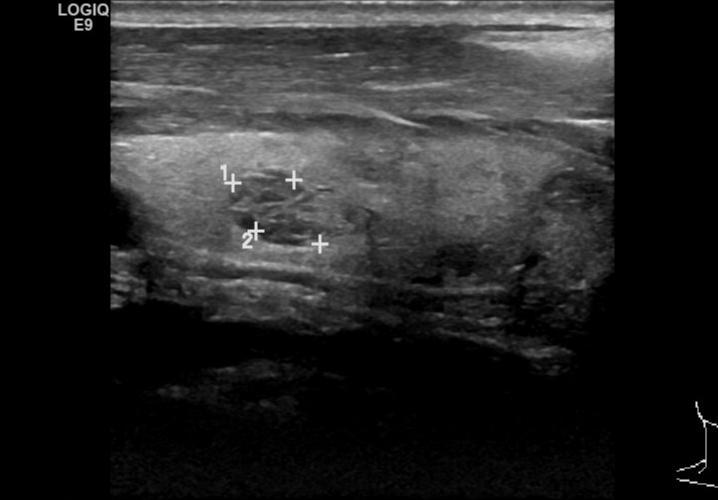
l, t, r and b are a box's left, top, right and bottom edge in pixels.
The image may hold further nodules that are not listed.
B-mode ultrasound of the thyroid.
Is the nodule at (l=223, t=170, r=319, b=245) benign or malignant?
Benign.